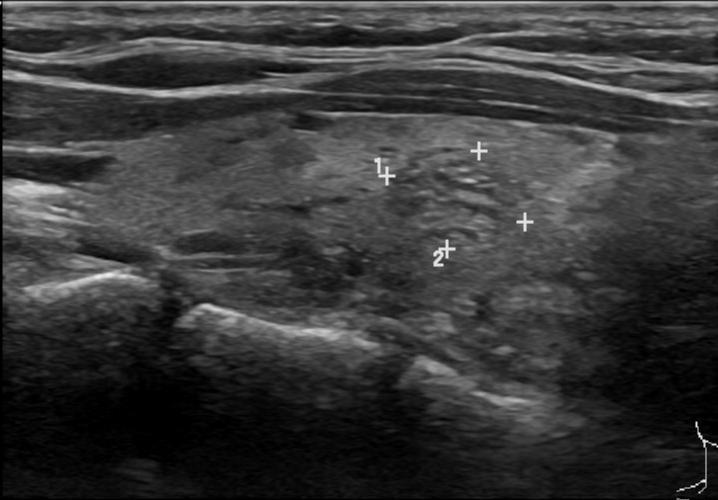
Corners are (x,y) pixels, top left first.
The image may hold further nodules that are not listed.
Thyroid sonogram, B-mode.
Finding: A thyroid nodule occupies (393,143) to (519,250).
Outcome: Benign.